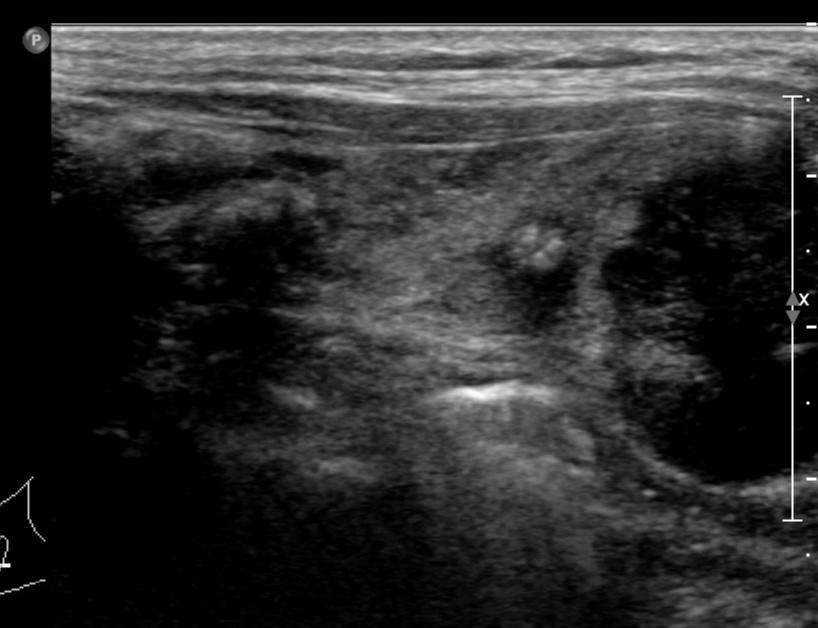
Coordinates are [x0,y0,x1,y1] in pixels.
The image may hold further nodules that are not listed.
B-mode thyroid ultrasound.
{"nodules": [{"box": [486,198,584,298]}], "biopsy": "malignant"}